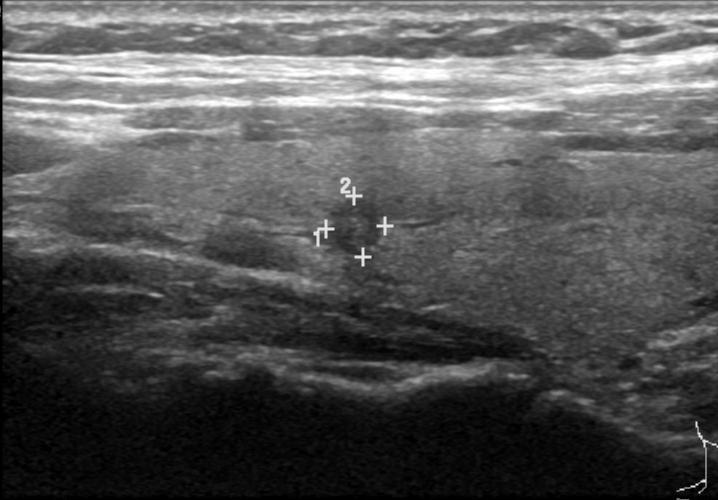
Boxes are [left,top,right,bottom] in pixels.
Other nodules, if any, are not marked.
B-mode ultrasound of the thyroid.
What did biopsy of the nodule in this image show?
Malignant on biopsy.
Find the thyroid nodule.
[328,200,374,250]